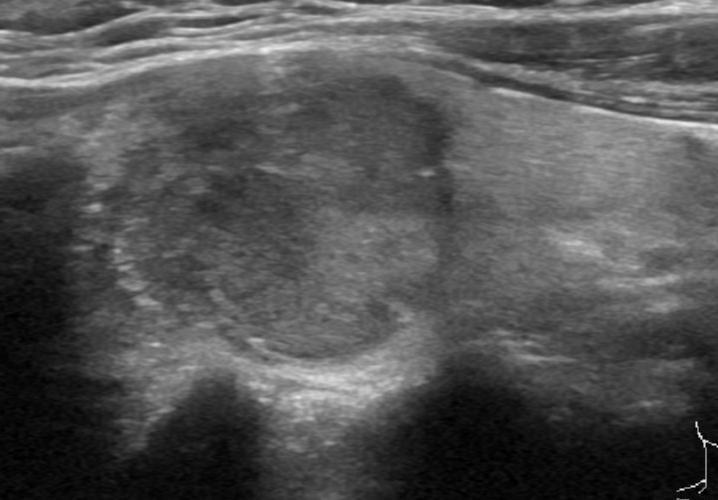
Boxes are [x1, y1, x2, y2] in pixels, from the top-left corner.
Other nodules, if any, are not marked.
Grey-scale thyroid ultrasound image.
{"nodules": [{"box": [106, 71, 455, 372]}], "biopsy": "malignant"}